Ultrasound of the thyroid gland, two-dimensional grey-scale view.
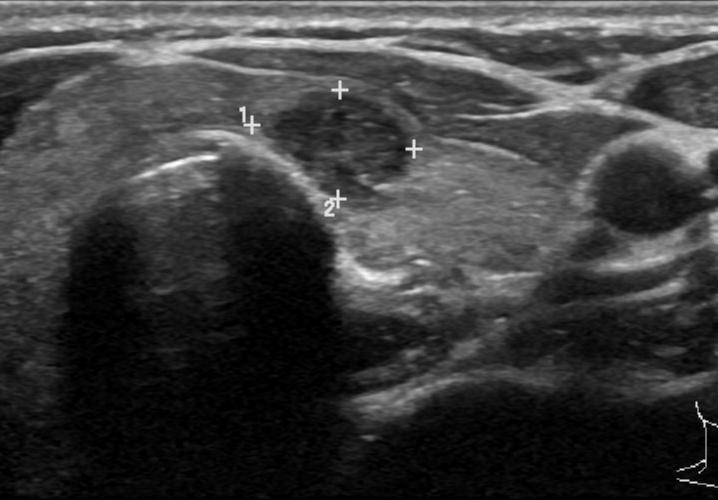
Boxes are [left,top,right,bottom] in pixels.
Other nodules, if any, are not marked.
A thyroid nodule occupies [259,86,418,194]. Biopsy confirmed a malignant nodule.